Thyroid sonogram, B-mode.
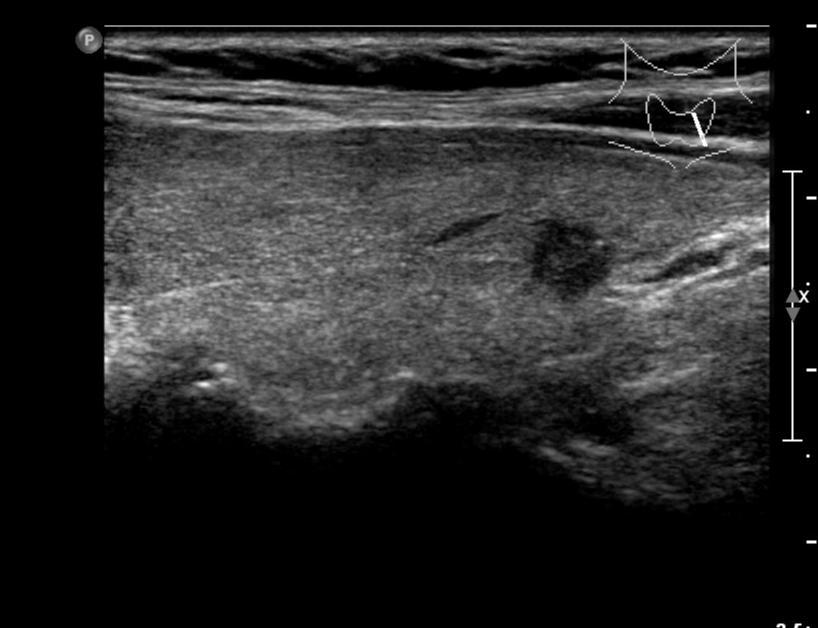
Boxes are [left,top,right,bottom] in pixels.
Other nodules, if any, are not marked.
FINDINGS
A thyroid nodule is seen at [523,208,617,308].
BIOPSY
Malignant.